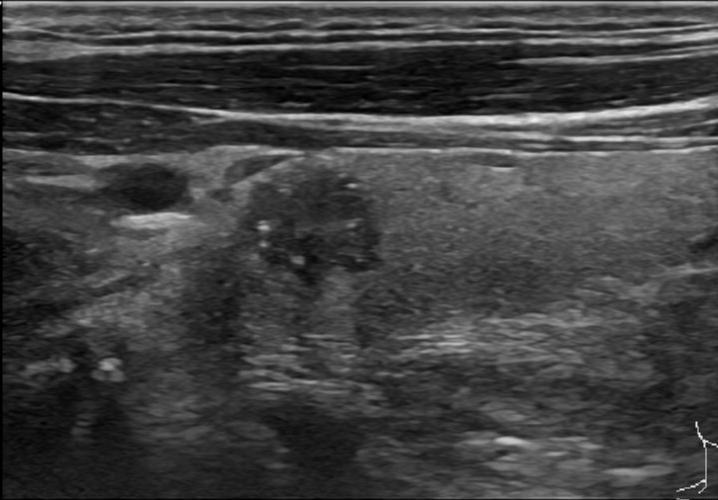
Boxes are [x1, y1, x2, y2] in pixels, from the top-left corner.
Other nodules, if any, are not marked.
Thyroid sonogram, B-mode.
Findings: A thyroid nodule is seen at [241, 163, 388, 300]. Its width is about a fifth of the image's.
Pathology: Malignant.